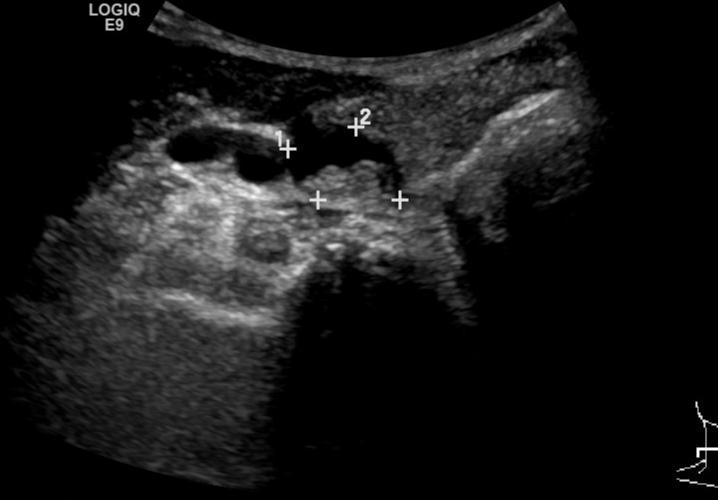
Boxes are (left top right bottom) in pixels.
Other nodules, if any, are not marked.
B-mode ultrasound of the thyroid.
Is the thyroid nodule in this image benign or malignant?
Benign.
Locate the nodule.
The nodule is at (292 125 390 193).